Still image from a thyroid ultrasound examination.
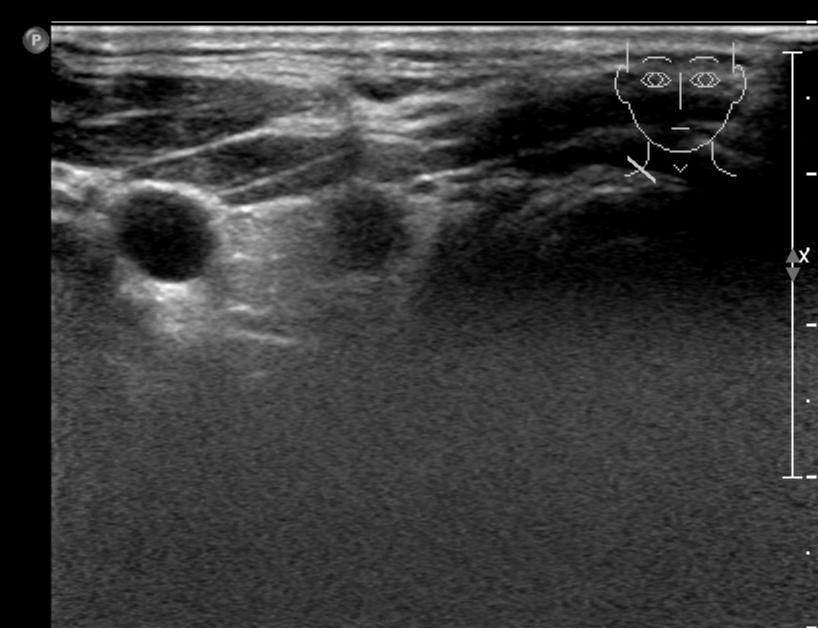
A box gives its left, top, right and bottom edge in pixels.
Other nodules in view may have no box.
Findings: A nodule lies at [320, 179, 424, 296].
Pathology: Malignant.